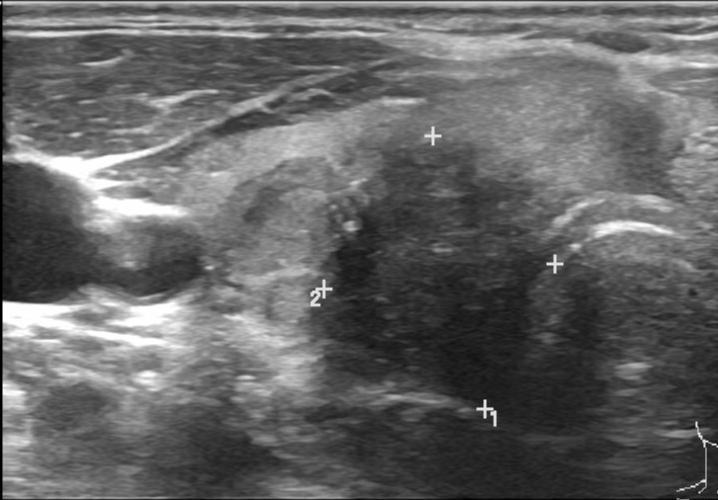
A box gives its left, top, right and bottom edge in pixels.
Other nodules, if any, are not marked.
Grey-scale thyroid ultrasound image.
{"nodules": [{"box": [330, 135, 552, 402]}], "biopsy": "malignant"}